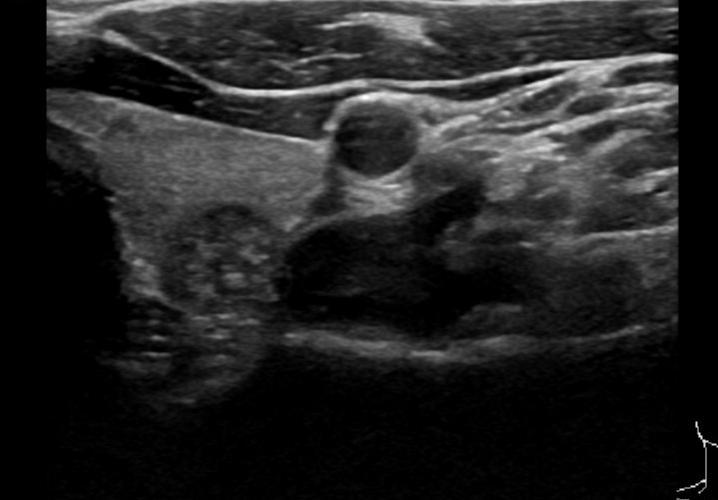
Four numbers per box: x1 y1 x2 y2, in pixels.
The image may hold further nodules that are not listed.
Thyroid sonogram, B-mode.
Finding: Thyroid nodule at (149 189 282 321).
Outcome: Malignant.